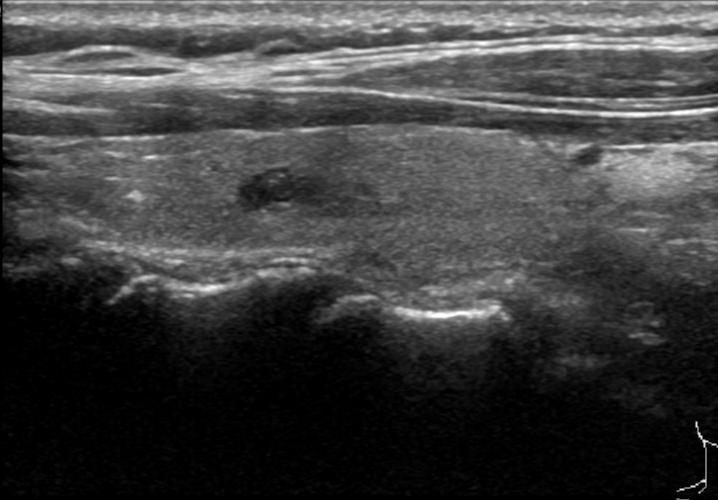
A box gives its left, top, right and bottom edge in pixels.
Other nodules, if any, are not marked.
Ultrasound of the thyroid gland, two-dimensional grey-scale view.
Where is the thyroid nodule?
The nodule is at [232, 162, 327, 218].
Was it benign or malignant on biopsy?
Benign.